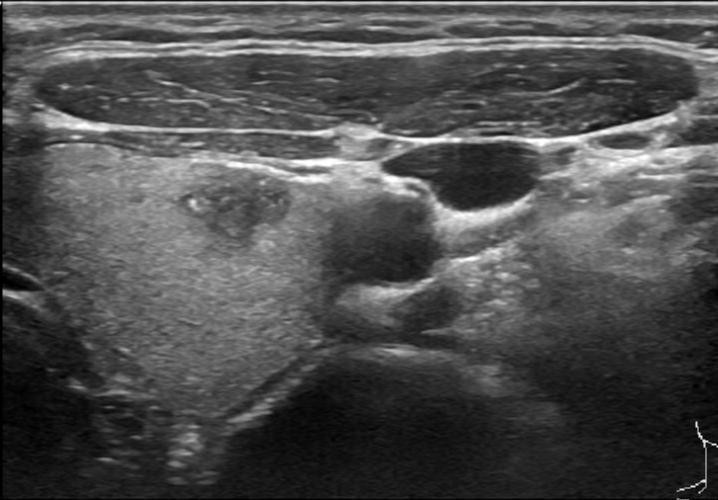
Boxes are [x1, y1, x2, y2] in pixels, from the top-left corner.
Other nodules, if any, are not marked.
Neck ultrasound showing the thyroid, grey scale.
A nodule lies at [174, 164, 298, 237]. The biopsy-confirmed diagnosis is malignant.